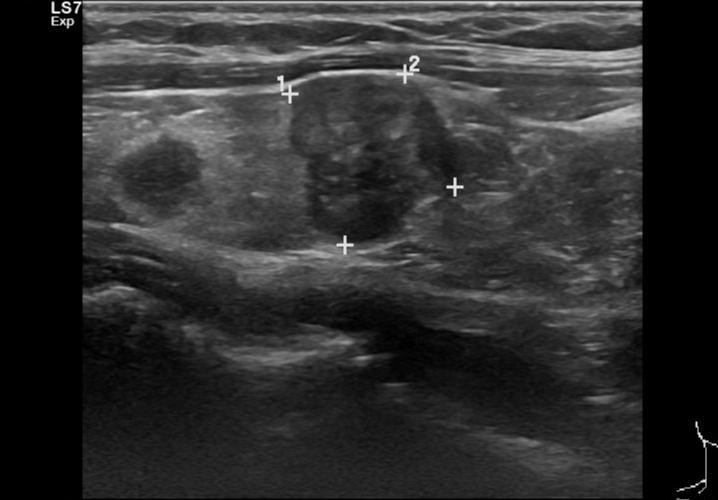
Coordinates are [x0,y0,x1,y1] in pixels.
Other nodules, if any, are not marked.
Ultrasound of the thyroid gland, two-dimensional grey-scale view.
Findings: The nodule is at [284,67,475,242].
Pathology: Malignant nodule.